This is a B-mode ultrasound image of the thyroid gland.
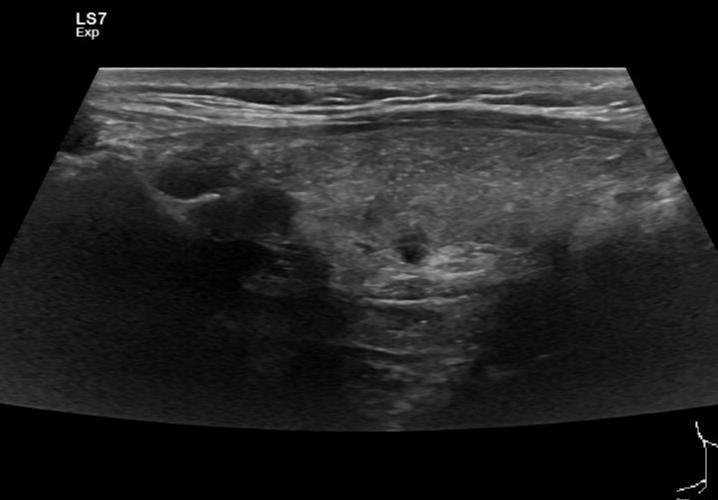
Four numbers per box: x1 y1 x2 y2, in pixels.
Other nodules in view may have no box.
Findings: The nodule is at (389 221 436 274).
Pathology: Benign.